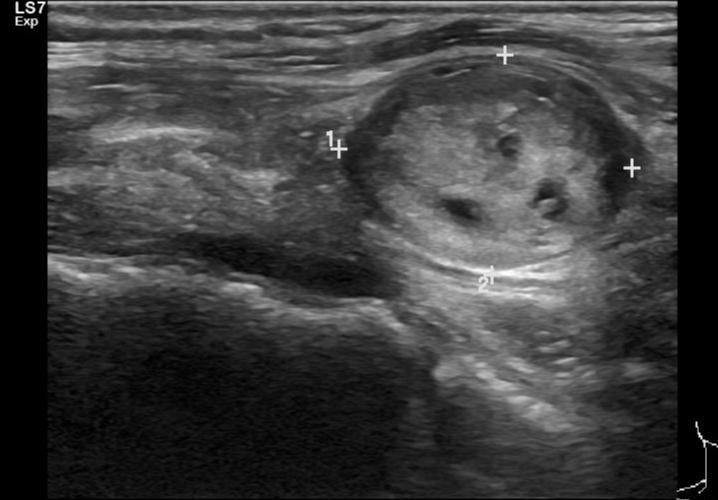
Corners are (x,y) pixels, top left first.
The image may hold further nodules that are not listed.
Grey-scale thyroid ultrasound image.
A nodule lies at (349,61) to (625,270). Its width is about two fifths of the image's. It was benign on biopsy.